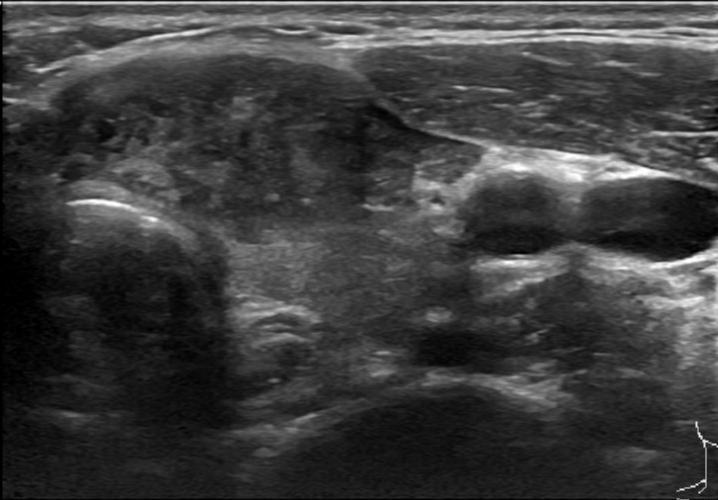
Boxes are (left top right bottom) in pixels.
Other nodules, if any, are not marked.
Ultrasound of the thyroid gland, two-dimensional grey-scale view.
Biopsy-proven malignant nodule at (50 55 430 255). Its width is about half of the image's.